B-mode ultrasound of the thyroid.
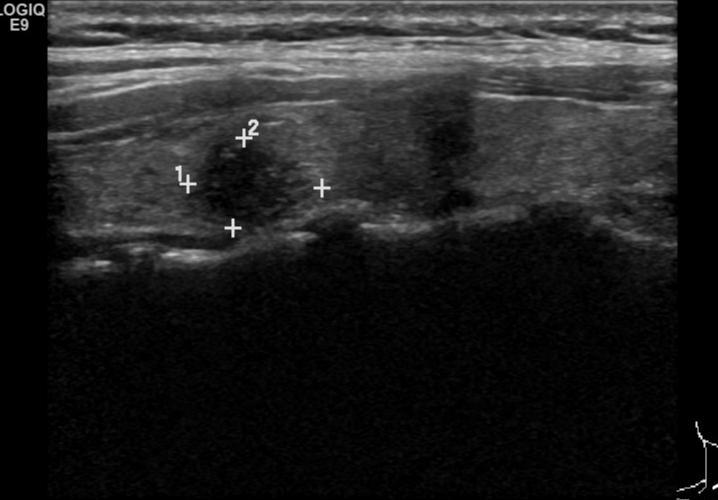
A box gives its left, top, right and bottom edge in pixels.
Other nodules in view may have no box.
Finding: A thyroid nodule occupies [189, 134, 317, 223].
Outcome: Malignant nodule.